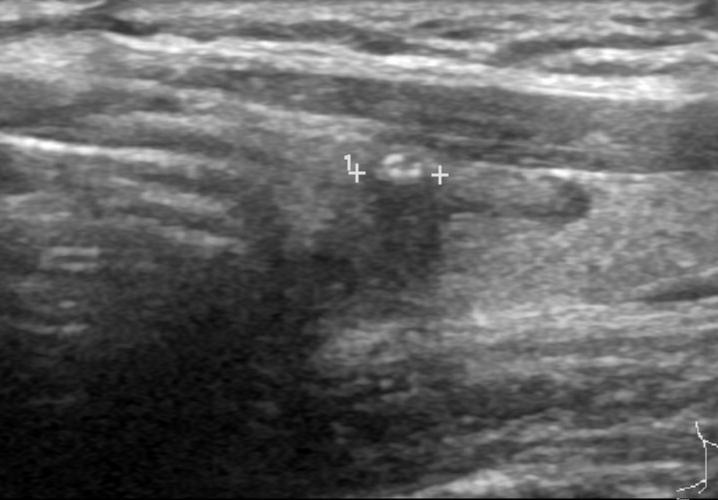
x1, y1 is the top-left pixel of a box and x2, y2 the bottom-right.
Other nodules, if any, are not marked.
B-mode ultrasound of the thyroid.
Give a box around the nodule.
At (x1=364 y1=142 x2=429 y2=196).
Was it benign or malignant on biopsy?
Malignant.